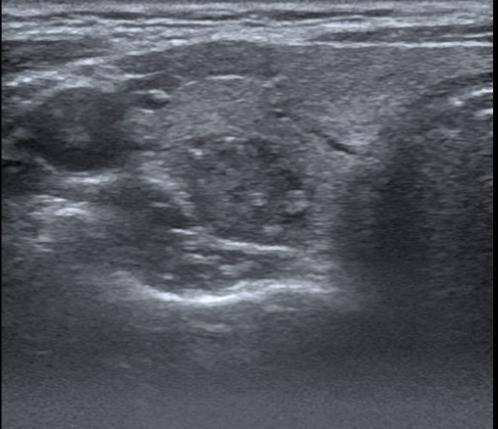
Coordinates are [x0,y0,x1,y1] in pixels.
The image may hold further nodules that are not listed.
Grey-scale thyroid ultrasound image.
{"nodules": [{"box": [178,125,323,251]}], "biopsy": "malignant"}